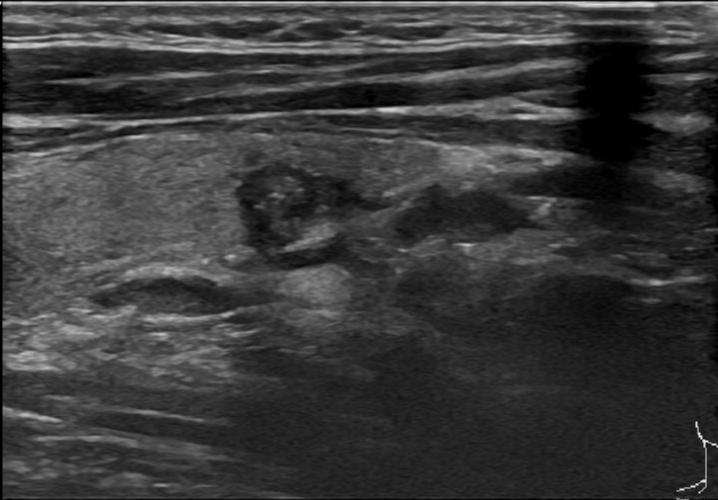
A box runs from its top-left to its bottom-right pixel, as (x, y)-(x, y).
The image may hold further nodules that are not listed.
Thyroid sonogram, B-mode.
A malignant thyroid nodule, confirmed by biopsy, at (229, 150)-(329, 252). Its width is about an eighth of the image's.